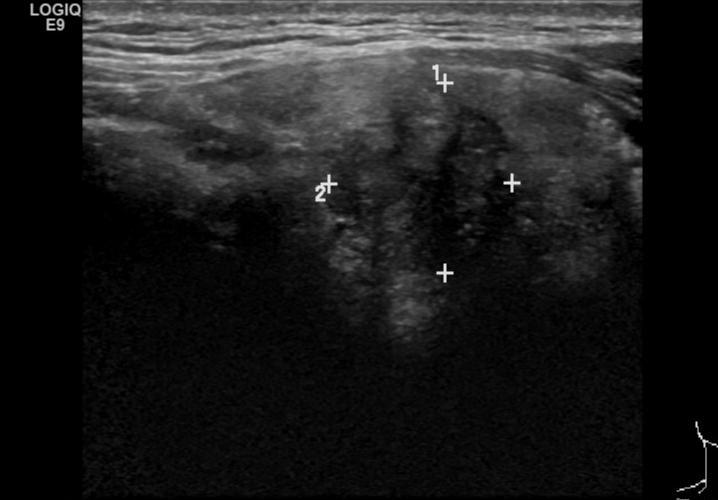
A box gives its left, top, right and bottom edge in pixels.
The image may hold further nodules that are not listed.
Still image from a thyroid ultrasound examination.
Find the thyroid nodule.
At [333, 82, 514, 263].
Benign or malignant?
Malignant on biopsy.